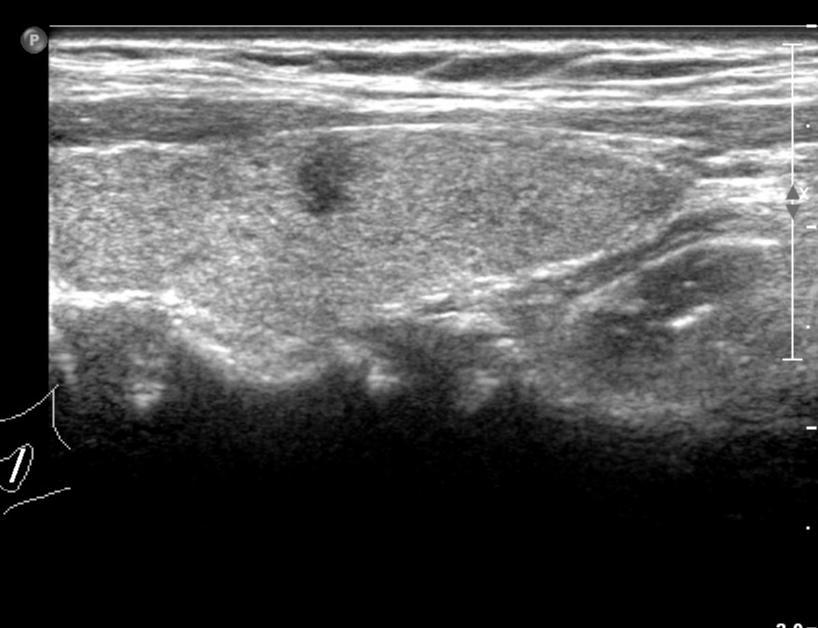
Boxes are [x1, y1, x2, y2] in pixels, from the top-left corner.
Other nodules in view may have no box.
Neck ultrasound showing the thyroid, grey scale.
Biopsy-proven malignant nodule at [284, 125, 367, 220].